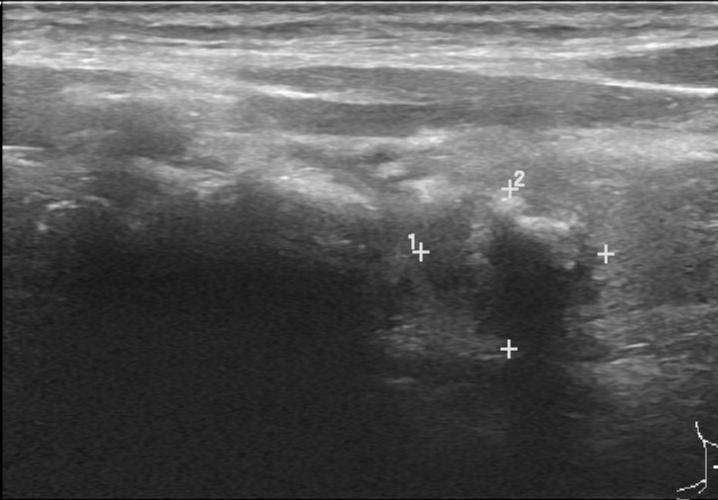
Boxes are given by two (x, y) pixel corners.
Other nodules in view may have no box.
Ultrasound of the thyroid gland, two-dimensional grey-scale view.
Biopsy-proven malignant nodule at (432, 199)-(598, 339).